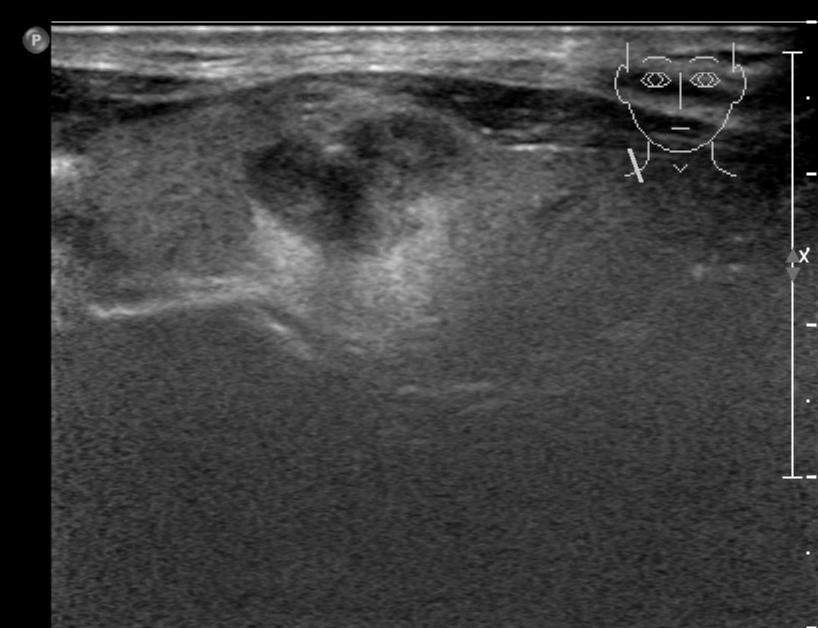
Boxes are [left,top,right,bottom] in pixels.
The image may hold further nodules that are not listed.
Neck ultrasound showing the thyroid, grey scale.
{"nodules": [{"box": [240,106,477,258]}], "biopsy": "malignant"}